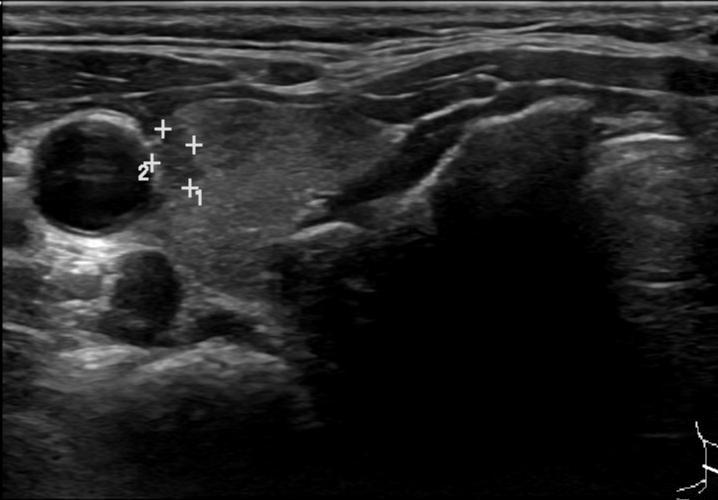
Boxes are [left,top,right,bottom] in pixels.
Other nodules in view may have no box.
Grey-scale thyroid ultrasound image.
FINDINGS
A thyroid nodule occupies [149,129,203,186].
BIOPSY
Benign nodule.